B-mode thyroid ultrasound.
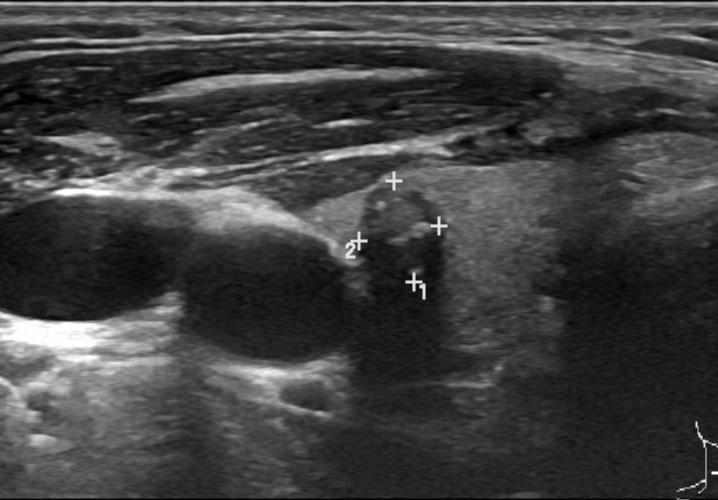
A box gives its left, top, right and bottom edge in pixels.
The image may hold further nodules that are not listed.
Thyroid nodule at [361, 184, 437, 273]. Biopsy showed it to be malignant.